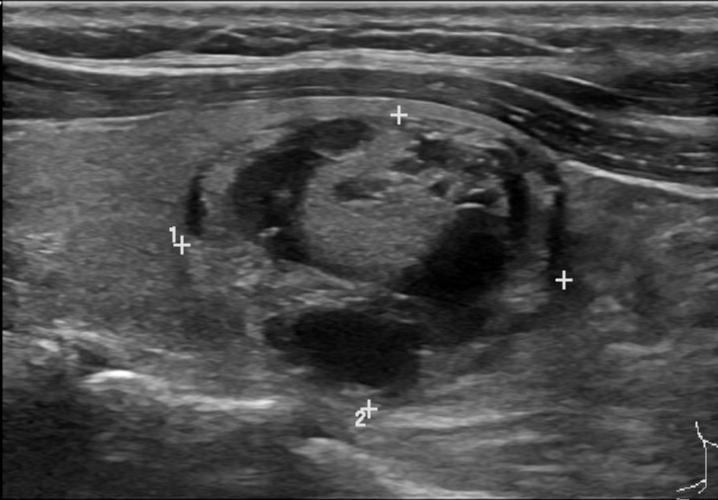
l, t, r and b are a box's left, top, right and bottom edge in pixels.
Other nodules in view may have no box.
Neck ultrasound showing the thyroid, grey scale.
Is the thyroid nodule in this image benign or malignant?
Biopsy showed a benign nodule.
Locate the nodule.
The nodule is at (l=175, t=110, r=553, b=403).